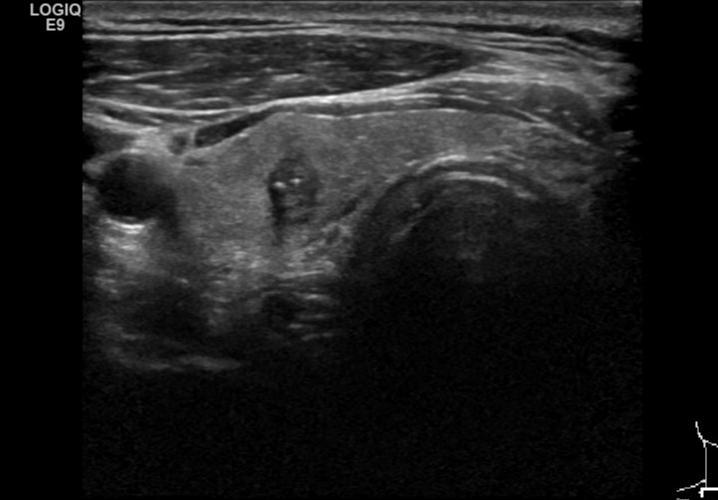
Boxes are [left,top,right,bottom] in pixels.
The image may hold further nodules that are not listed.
Grey-scale thyroid ultrasound image.
A thyroid nodule is seen at [259,148,326,235]. Biopsy showed it to be malignant.